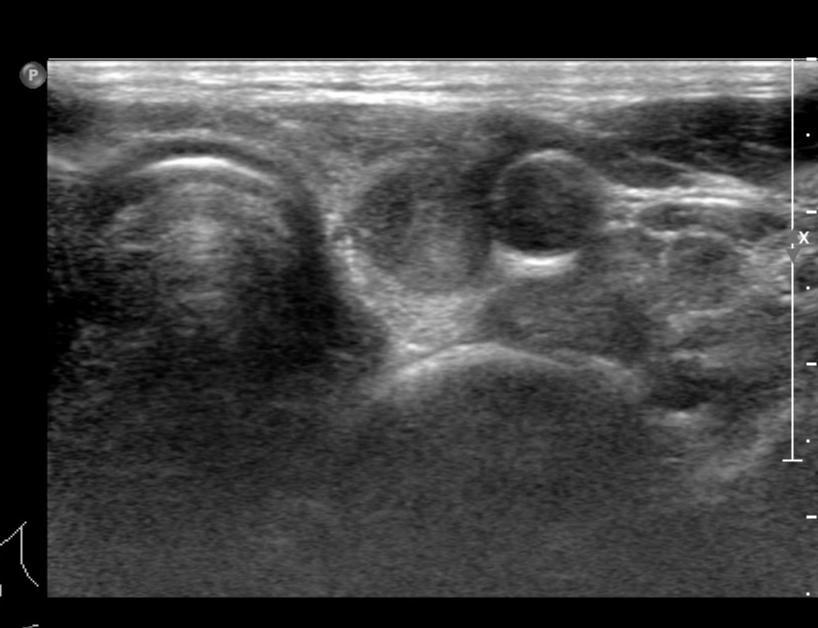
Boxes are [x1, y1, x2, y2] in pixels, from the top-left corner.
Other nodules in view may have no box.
Neck ultrasound showing the thyroid, grey scale.
At [338, 146, 492, 298] there is a thyroid nodule that proved malignant on biopsy.